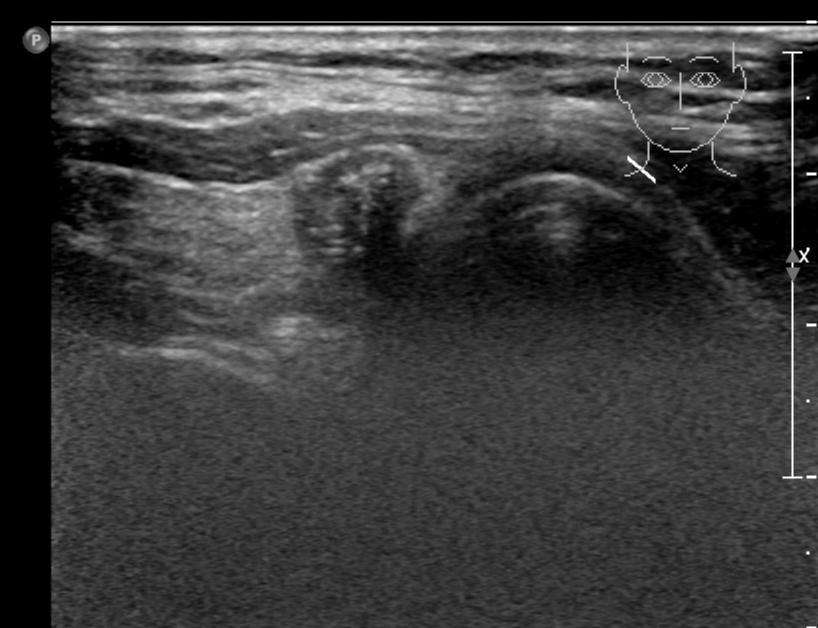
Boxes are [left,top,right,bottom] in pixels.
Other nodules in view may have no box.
B-mode ultrasound of the thyroid.
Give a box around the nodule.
At [282,135,421,279].
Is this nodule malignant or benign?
Malignant.